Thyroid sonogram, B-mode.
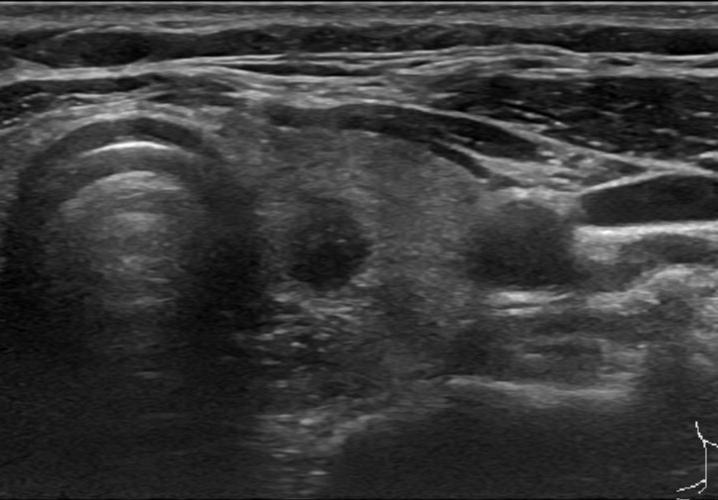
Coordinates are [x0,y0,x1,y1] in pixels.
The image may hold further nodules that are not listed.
FINDINGS
A nodule lies at [271,187,385,302].
BIOPSY
Malignant.